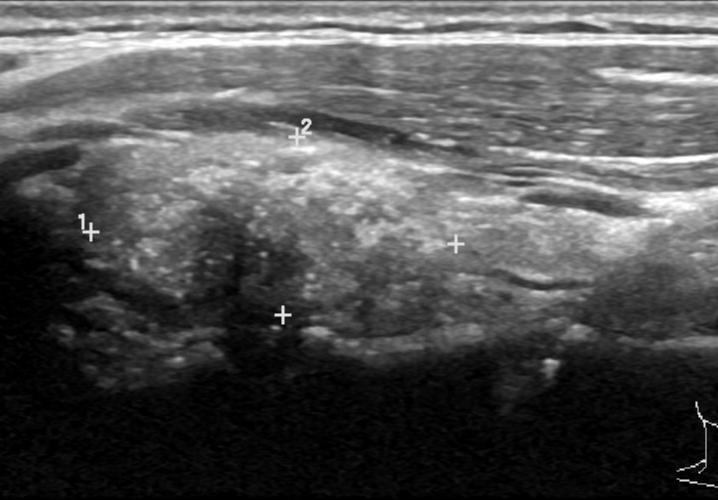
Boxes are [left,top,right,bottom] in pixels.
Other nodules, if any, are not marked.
This is a B-mode ultrasound image of the thyroid gland.
A nodule lies at [101,140,458,328]. Its width is about half of the image's. Biopsy result: malignant.